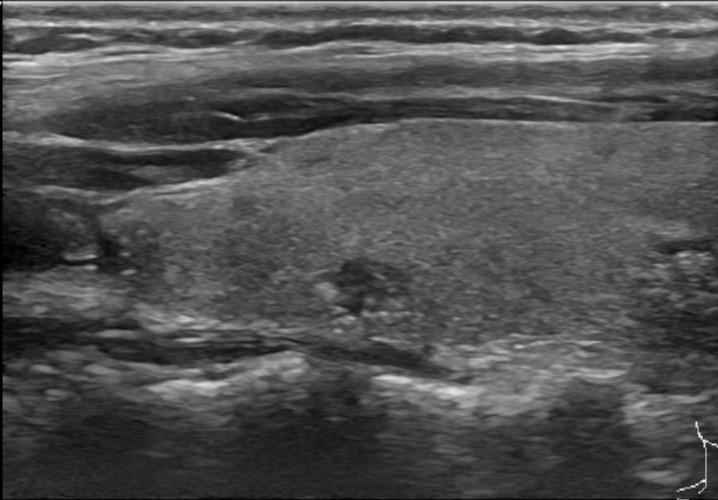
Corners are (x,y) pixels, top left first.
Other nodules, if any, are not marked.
Thyroid sonogram, B-mode.
A malignant thyroid nodule, confirmed by biopsy, at (307,248) to (413,327).